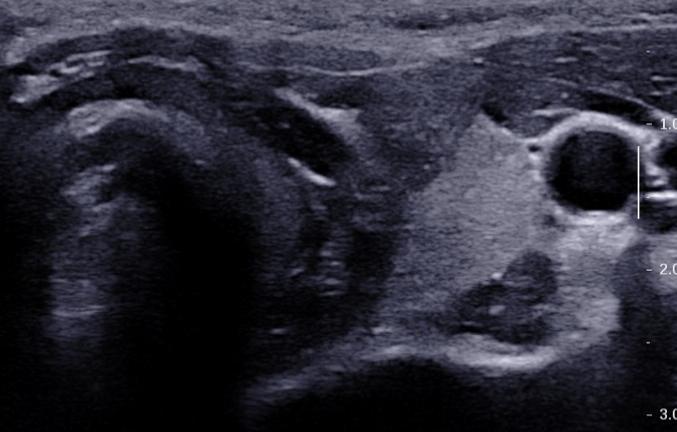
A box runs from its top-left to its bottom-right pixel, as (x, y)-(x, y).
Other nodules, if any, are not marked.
Thyroid sonogram, B-mode.
A nodule lies at (350, 53)-(498, 189). Biopsy showed it to be malignant.